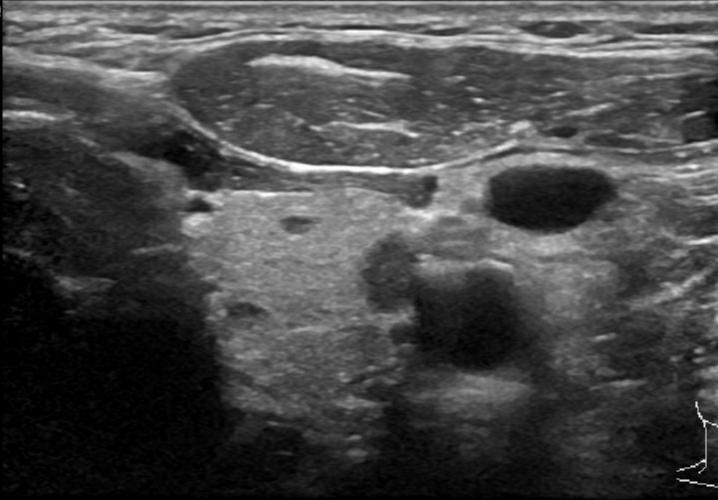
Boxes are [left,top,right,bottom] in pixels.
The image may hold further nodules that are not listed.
B-mode thyroid ultrasound.
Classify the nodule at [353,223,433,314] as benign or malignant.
Malignant on biopsy.